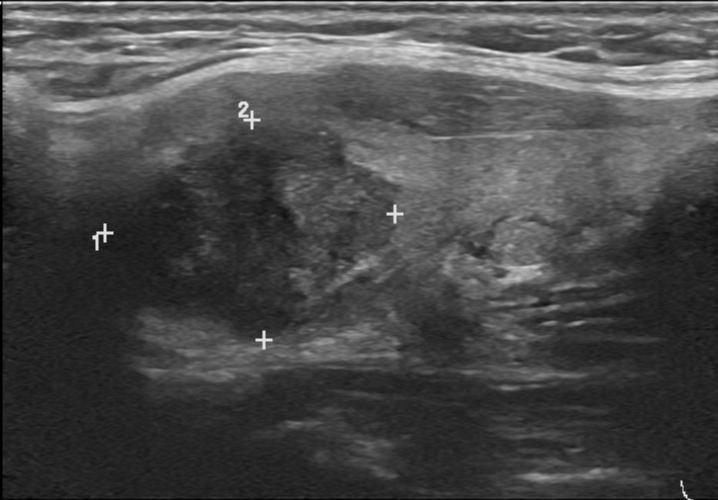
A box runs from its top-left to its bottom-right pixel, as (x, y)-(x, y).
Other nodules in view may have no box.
Ultrasound of the thyroid gland, two-dimensional grey-scale view.
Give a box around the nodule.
The nodule is at (115, 127)-(404, 331).
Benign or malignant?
Malignant on biopsy.